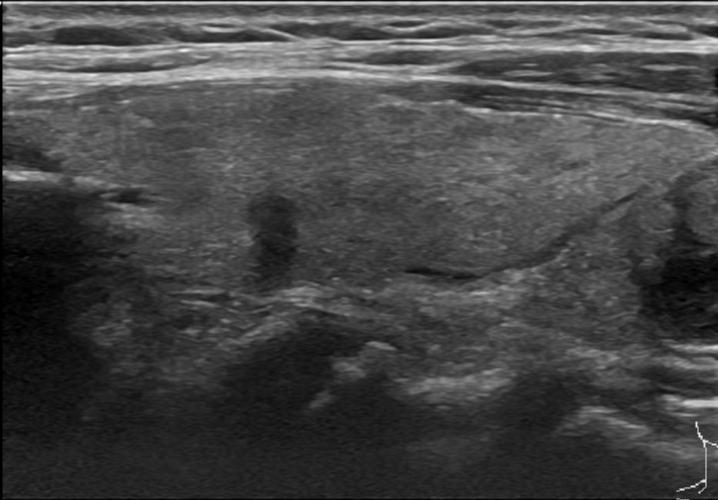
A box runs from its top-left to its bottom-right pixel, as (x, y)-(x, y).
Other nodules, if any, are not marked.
Still image from a thyroid ultrasound examination.
Findings: Thyroid nodule at (233, 184)-(306, 302).
Pathology: Malignant nodule.